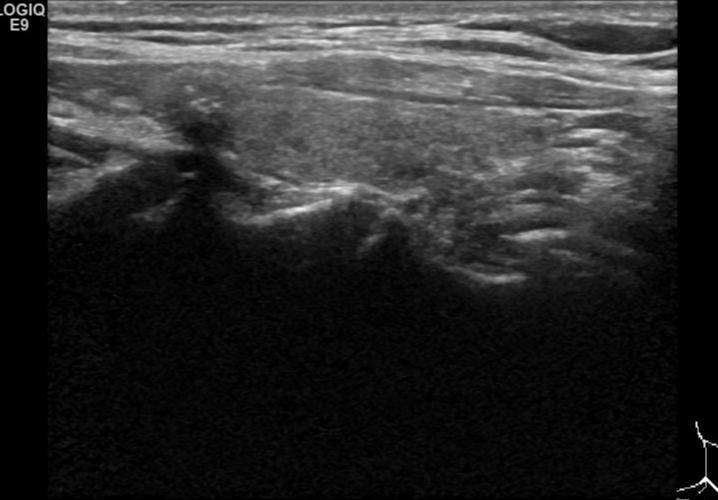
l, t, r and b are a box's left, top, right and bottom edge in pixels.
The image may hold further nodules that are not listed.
Thyroid sonogram, B-mode.
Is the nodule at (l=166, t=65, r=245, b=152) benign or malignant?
It was malignant on biopsy.